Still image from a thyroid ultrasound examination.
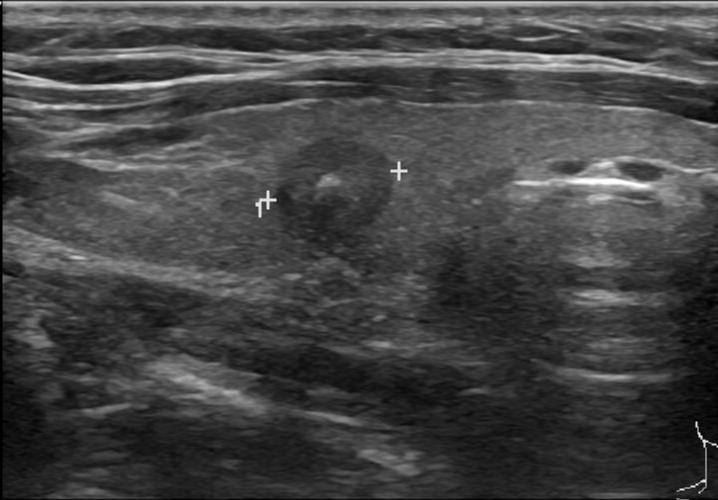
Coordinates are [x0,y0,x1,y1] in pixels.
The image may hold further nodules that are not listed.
{"nodules": [{"box": [269,135,396,244]}], "biopsy": "malignant"}